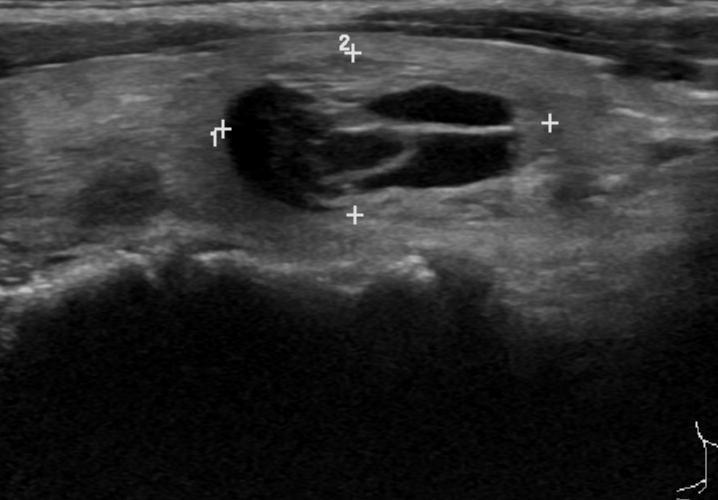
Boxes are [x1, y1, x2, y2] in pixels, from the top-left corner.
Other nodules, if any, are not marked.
Neck ultrasound showing the thyroid, grey scale.
A thyroid nodule occupies [220, 62, 538, 203]. Biopsy confirmed a benign nodule.